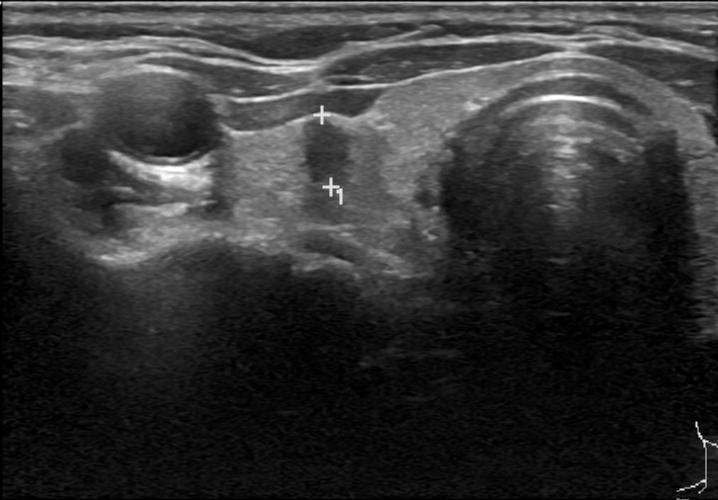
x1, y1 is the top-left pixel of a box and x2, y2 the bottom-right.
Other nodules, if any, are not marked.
B-mode thyroid ultrasound.
At (x1=297 y1=111 x2=362 y2=184) there is a thyroid nodule that proved malignant on biopsy.